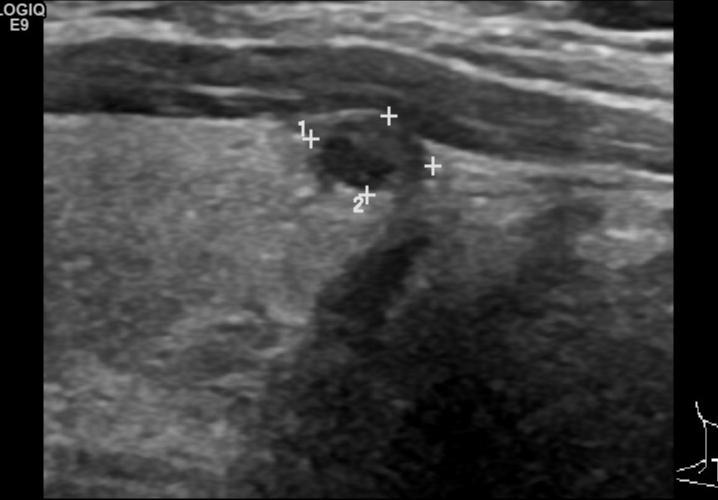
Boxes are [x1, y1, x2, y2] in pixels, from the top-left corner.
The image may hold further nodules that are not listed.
Thyroid sonogram, B-mode.
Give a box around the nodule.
The nodule is at [315, 109, 433, 194].
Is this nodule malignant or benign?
It was malignant on biopsy.